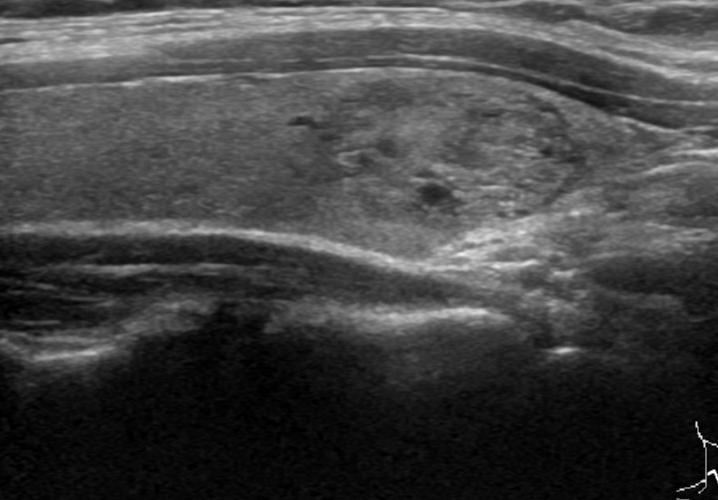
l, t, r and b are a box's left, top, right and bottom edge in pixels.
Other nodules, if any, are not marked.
B-mode ultrasound of the thyroid.
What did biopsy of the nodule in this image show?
Benign.
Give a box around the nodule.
The nodule is at (l=313, t=62, r=590, b=231).